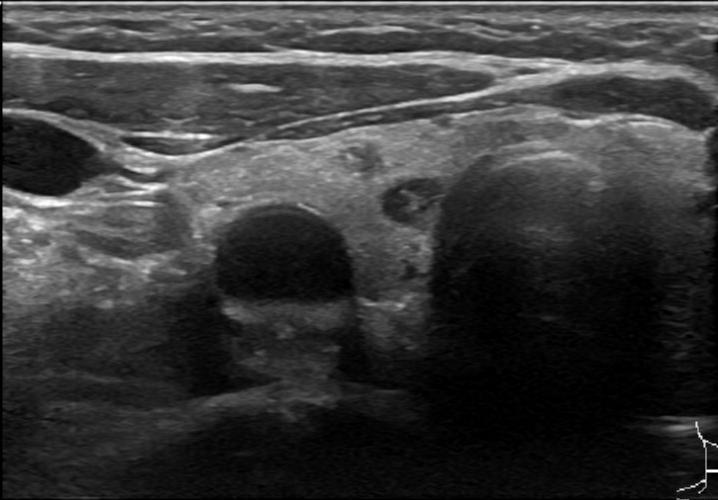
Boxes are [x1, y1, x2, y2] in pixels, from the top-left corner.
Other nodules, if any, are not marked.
Grey-scale thyroid ultrasound image.
A benign thyroid nodule, confirmed by biopsy, at [375, 167, 441, 226].